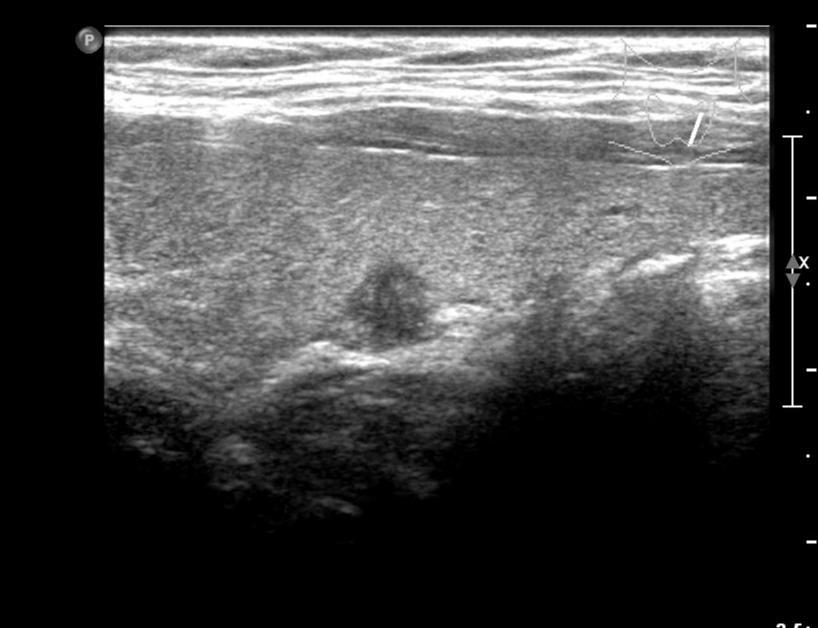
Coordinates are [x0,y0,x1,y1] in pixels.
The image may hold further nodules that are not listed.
This is a B-mode ultrasound image of the thyroid gland.
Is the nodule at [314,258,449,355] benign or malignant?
Biopsy showed a malignant nodule.